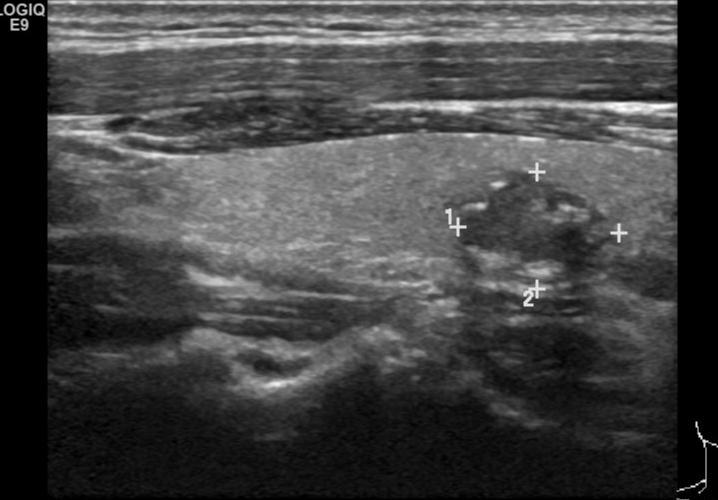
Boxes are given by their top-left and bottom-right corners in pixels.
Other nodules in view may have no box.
This is a B-mode ultrasound image of the thyroid gland.
Biopsy-proven malignant nodule at (463,168) to (614,286).